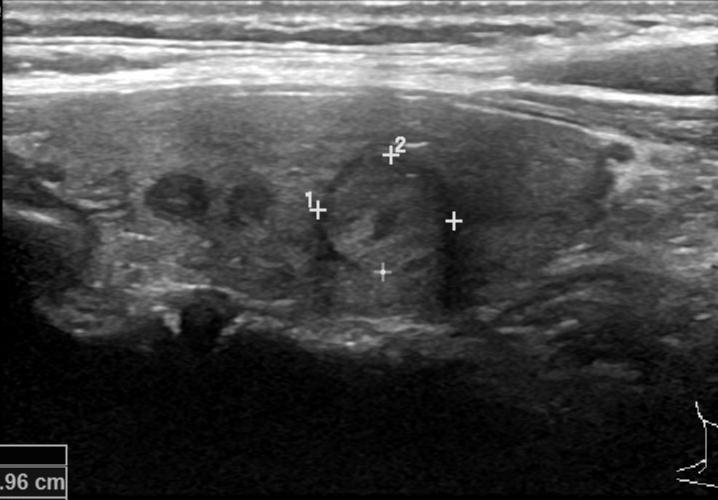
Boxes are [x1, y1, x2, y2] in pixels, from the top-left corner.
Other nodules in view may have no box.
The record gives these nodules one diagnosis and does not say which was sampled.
Still image from a thyroid ultrasound examination.
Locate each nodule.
[139, 163, 216, 228]; [316, 147, 458, 276] (left to right).
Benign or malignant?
The diagnosis recorded for this image is benign.